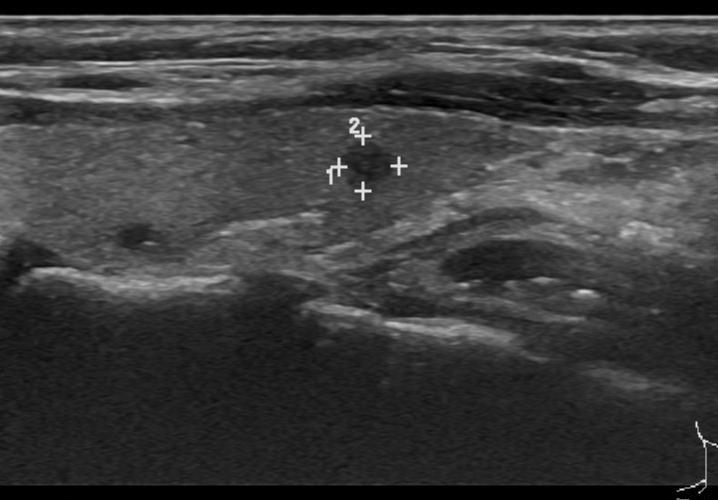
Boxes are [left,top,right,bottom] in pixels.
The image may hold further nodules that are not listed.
Grey-scale thyroid ultrasound image.
{"nodules": [{"box": [338,139,389,184]}], "biopsy": "malignant"}